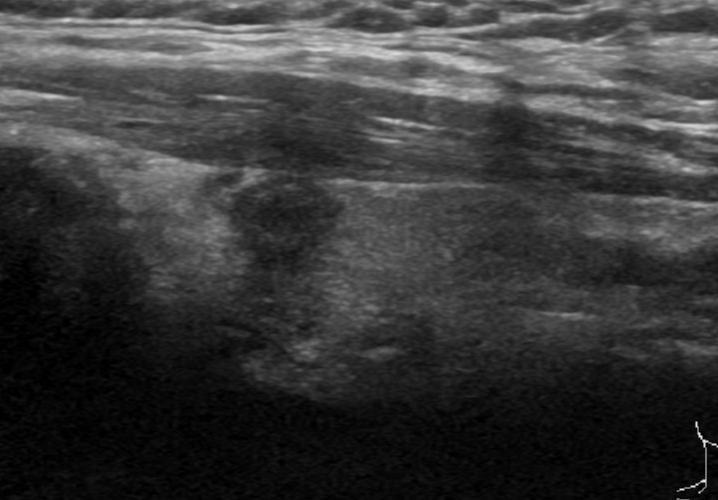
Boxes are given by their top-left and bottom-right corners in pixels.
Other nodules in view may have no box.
B-mode ultrasound of the thyroid.
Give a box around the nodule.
The nodule is at (215,169) to (343,272).
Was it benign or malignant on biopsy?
It was malignant on biopsy.